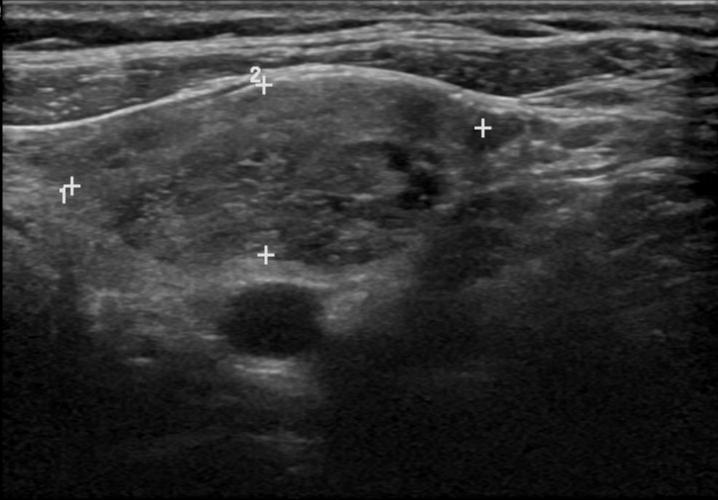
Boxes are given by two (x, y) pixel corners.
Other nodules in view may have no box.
Grey-scale thyroid ultrasound image.
FINDINGS
There is a thyroid nodule at (63, 99)-(481, 266). Its width is about three fifths of the image's.
BIOPSY
Benign nodule.